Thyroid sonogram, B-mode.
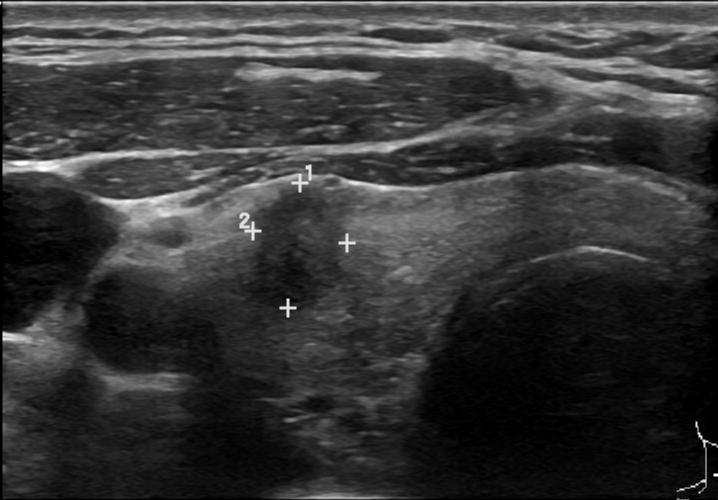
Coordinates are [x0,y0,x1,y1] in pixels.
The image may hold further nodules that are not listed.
Malignant nodule (biopsy-confirmed): [253,179,338,303].